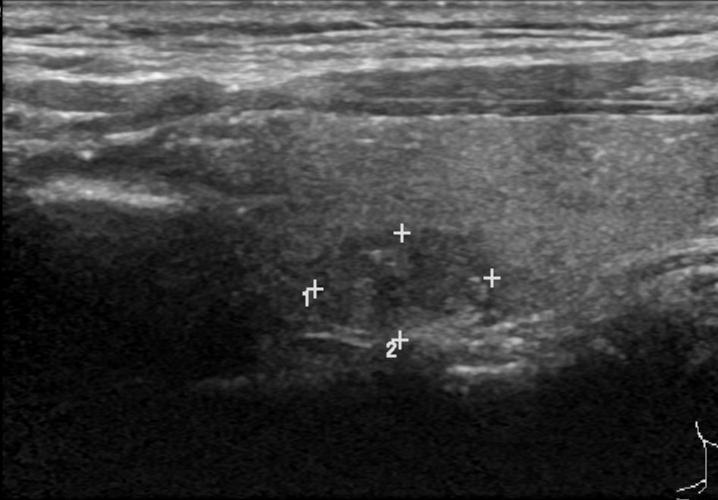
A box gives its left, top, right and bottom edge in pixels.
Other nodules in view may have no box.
This is a B-mode ultrasound image of the thyroid gland.
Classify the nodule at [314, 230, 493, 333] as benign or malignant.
Malignant.